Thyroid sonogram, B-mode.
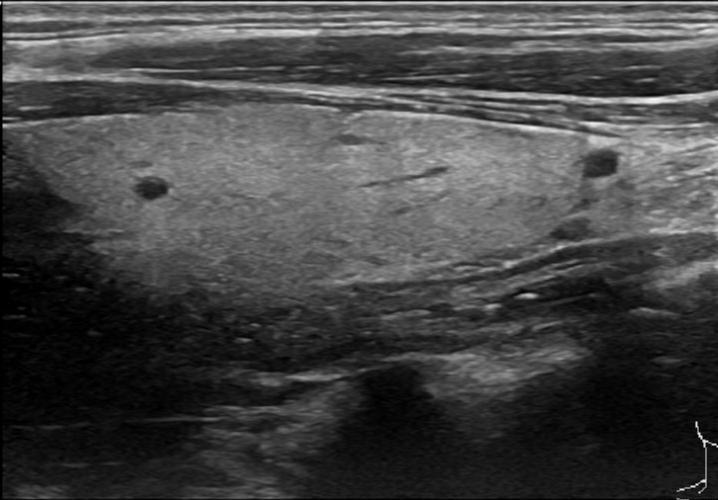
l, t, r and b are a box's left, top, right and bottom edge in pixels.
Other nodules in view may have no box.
The nodule is at (l=128, t=164, r=171, b=204). It spans less than a tenth of the image width. Biopsy result: benign.